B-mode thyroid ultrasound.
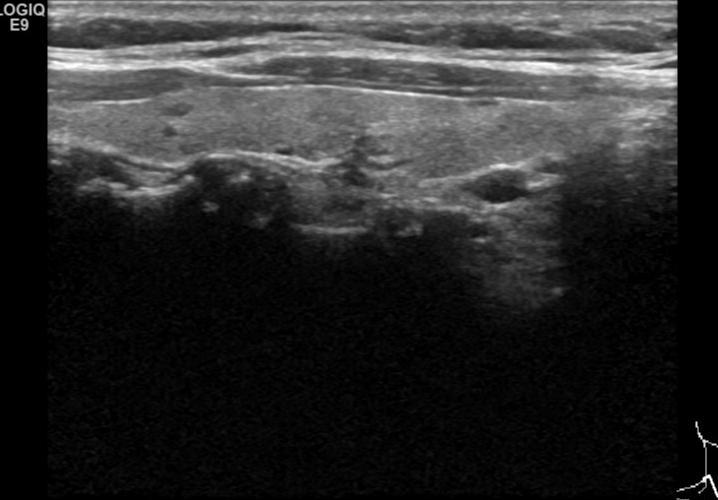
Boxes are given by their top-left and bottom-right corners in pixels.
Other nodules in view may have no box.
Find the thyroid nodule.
At (153,97) to (199,143).
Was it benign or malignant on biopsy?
It was benign on biopsy.